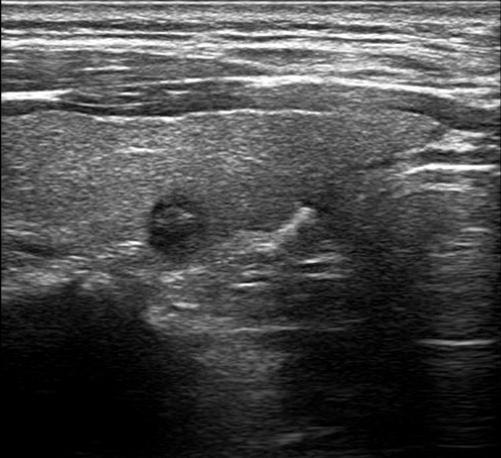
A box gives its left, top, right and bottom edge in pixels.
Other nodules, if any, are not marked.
Ultrasound of the thyroid gland, two-dimensional grey-scale view.
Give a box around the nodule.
The nodule is at [142, 191, 210, 260].
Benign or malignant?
Biopsy showed a malignant nodule.